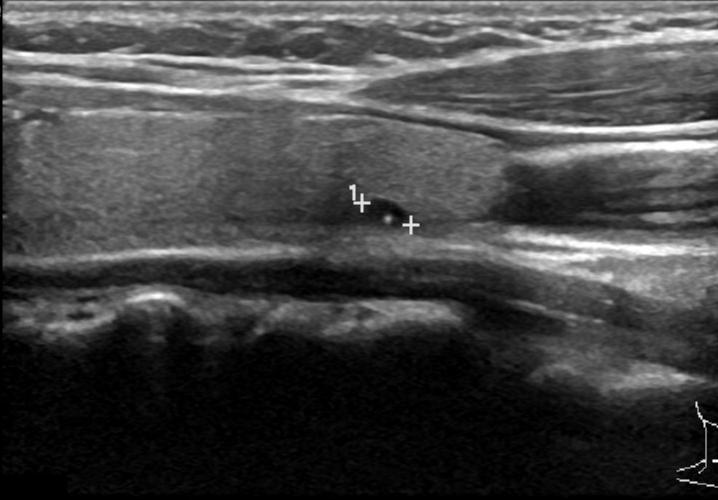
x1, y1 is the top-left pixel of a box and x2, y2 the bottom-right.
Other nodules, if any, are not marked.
Ultrasound of the thyroid gland, two-dimensional grey-scale view.
At (x1=366 y1=187 x2=404 y2=234) there is a thyroid nodule that proved benign on biopsy. Its width is under a tenth of the image's.